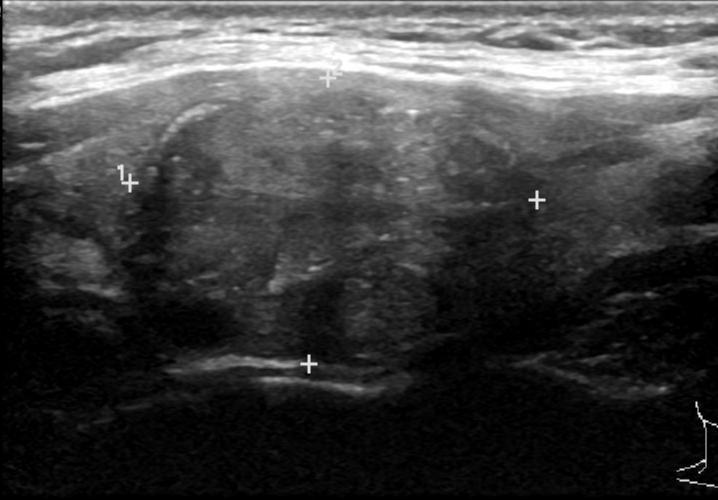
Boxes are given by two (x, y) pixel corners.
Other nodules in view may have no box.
Neck ultrasound showing the thyroid, grey scale.
Malignant nodule (biopsy-confirmed): (141, 84)-(524, 361). It spans about half of the image width.